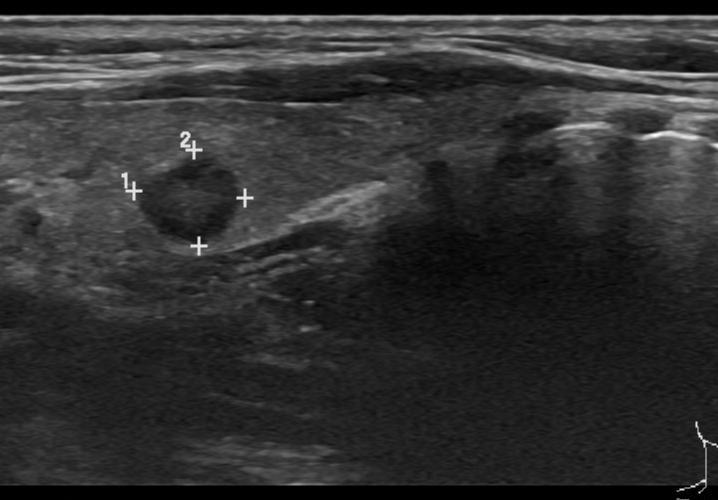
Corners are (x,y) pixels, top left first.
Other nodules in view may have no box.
Ultrasound of the thyroid gland, two-dimensional grey-scale view.
A malignant thyroid nodule, confirmed by biopsy, at (136,152) to (239,236).